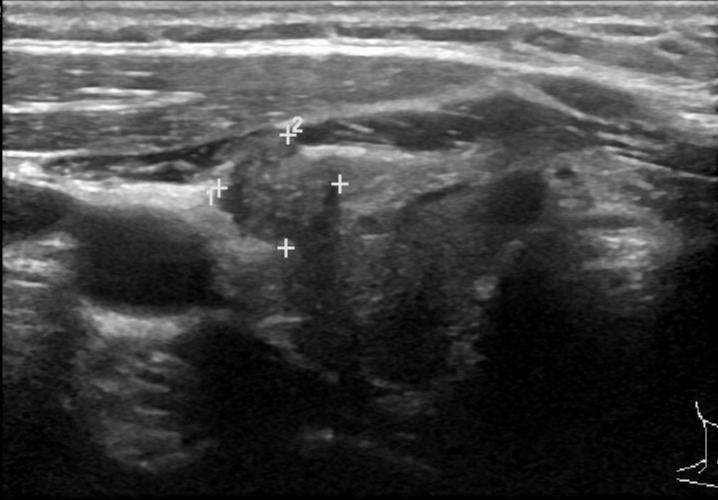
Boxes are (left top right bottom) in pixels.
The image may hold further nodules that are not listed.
Still image from a thyroid ultrasound examination.
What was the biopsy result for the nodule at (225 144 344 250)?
Malignant on biopsy.